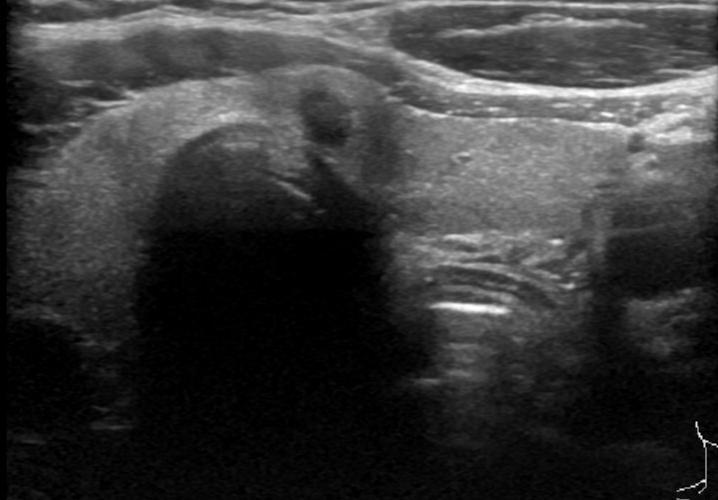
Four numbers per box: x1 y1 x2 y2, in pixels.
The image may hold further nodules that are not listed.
Thyroid sonogram, B-mode.
nodule box: (285 69 361 158)
biopsy: malignant